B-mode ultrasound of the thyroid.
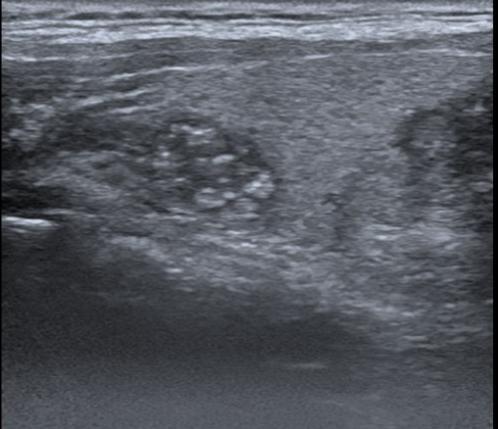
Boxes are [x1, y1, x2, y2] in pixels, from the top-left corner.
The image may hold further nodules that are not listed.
At [143, 110, 282, 221] there is a thyroid nodule that proved malignant on biopsy.